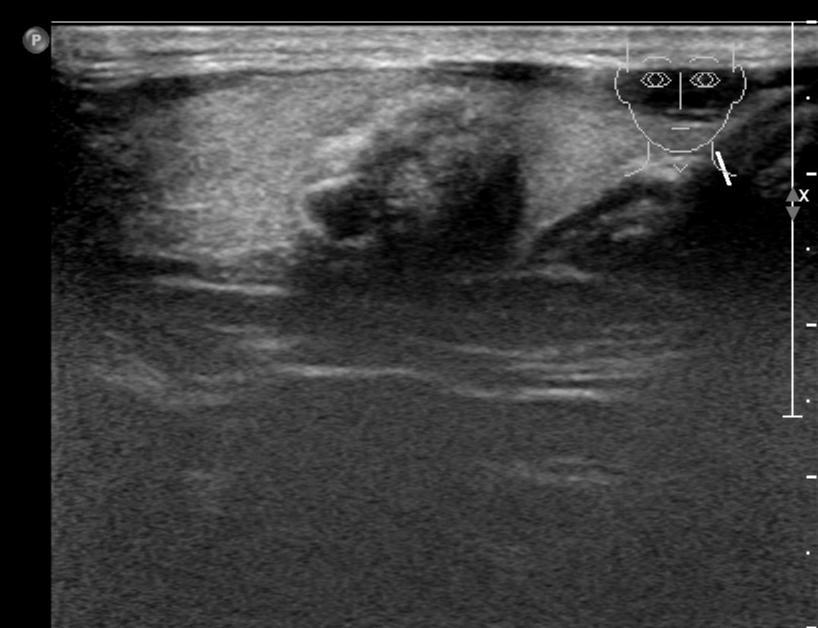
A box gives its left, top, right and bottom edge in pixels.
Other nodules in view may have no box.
Neck ultrasound showing the thyroid, grey scale.
{"nodules": [{"box": [290, 76, 540, 272]}], "biopsy": "malignant"}